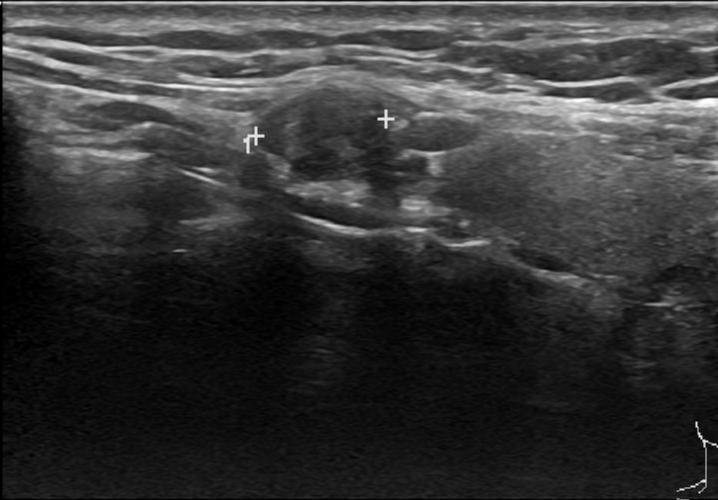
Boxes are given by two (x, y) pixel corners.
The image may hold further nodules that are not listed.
Ultrasound of the thyroid gland, two-dimensional grey-scale view.
Nodule: (259, 82)-(411, 186)
Biopsy result: malignant